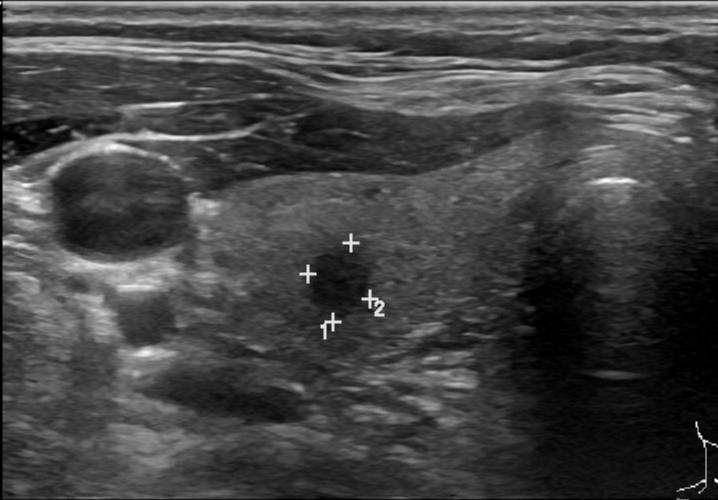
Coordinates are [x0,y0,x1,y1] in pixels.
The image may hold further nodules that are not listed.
Neck ultrasound showing the thyroid, grey scale.
nodule box: [308,245,366,314]
biopsy: malignant